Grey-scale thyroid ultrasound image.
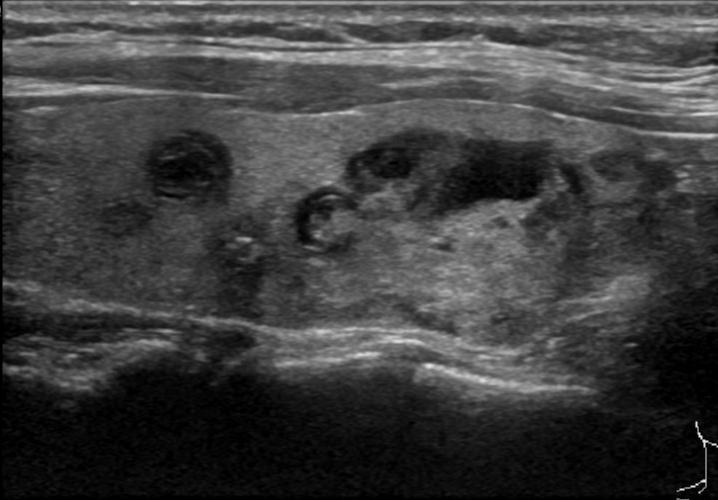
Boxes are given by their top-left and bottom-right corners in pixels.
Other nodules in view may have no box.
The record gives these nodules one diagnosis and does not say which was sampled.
Three nodules are marked, from left to right: (134,113) to (240,214); (188,218) to (279,288); (291,125) to (599,352). Recorded diagnosis for the nodules together: malignant.